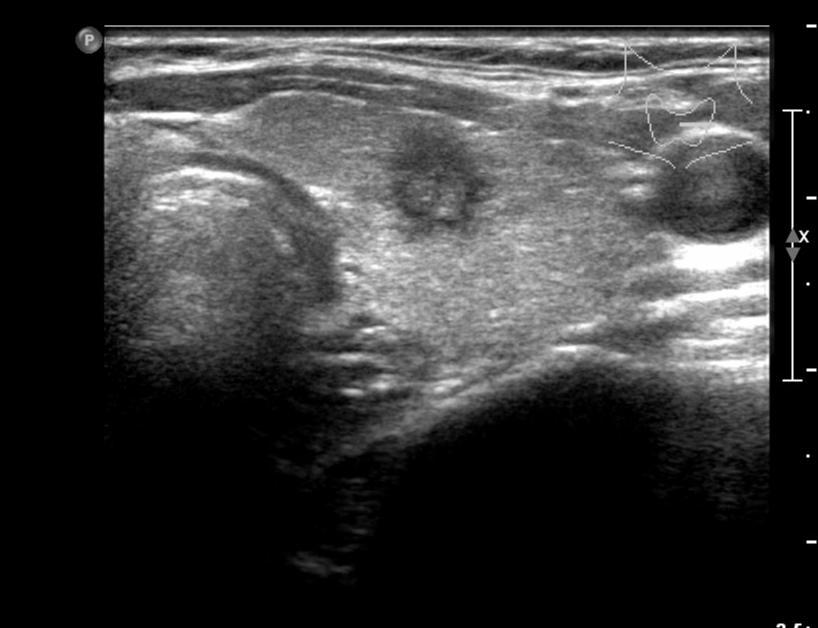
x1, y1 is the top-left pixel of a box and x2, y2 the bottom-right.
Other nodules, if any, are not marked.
Ultrasound of the thyroid gland, two-dimensional grey-scale view.
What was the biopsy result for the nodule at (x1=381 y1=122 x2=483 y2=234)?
It was malignant on biopsy.